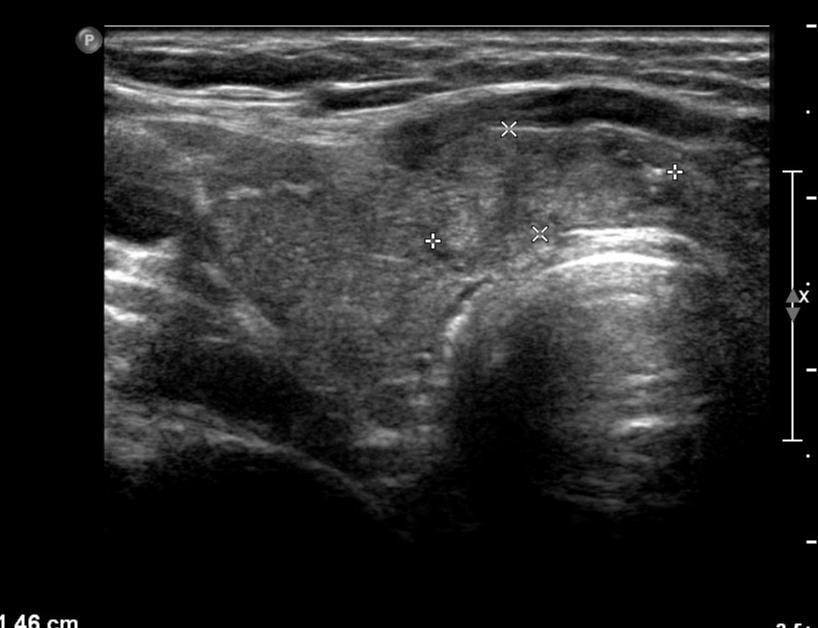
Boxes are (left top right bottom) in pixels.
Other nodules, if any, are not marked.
This is a B-mode ultrasound image of the thyroid gland.
A malignant thyroid nodule, confirmed by biopsy, at (419 125 669 272).